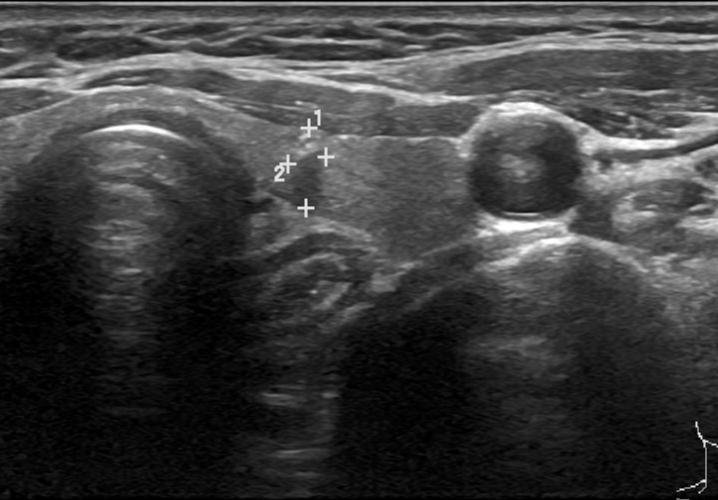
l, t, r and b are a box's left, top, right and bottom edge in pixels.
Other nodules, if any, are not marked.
This is a B-mode ultrasound image of the thyroid gland.
Biopsy result: malignant
Nodule: (l=292, t=138, r=320, b=195)